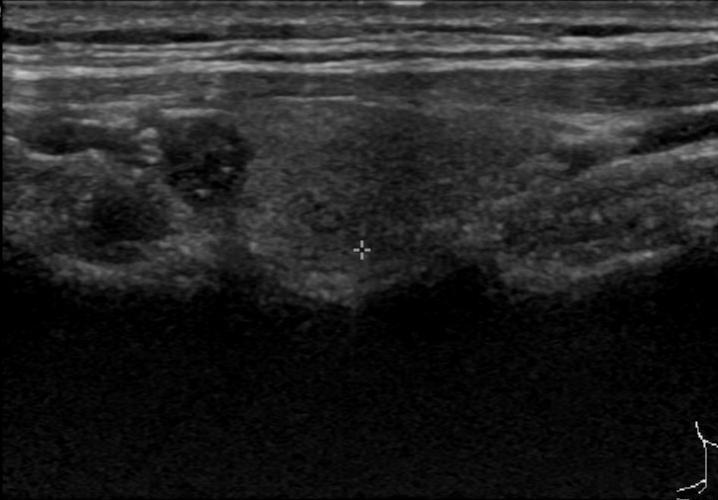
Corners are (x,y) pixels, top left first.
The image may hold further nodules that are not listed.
Grey-scale thyroid ultrasound image.
Biopsy-proven malignant nodule at (152,109) to (267,220).